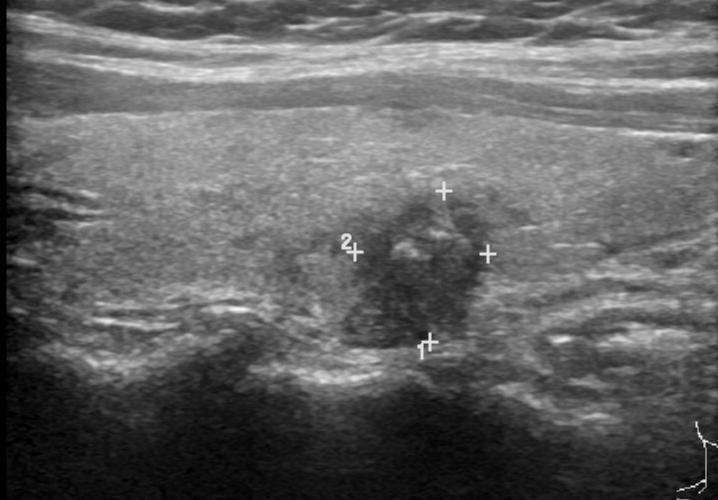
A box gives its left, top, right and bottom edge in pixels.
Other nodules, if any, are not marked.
Thyroid sonogram, B-mode.
Location: [355, 193, 487, 332]
Pathology: malignant